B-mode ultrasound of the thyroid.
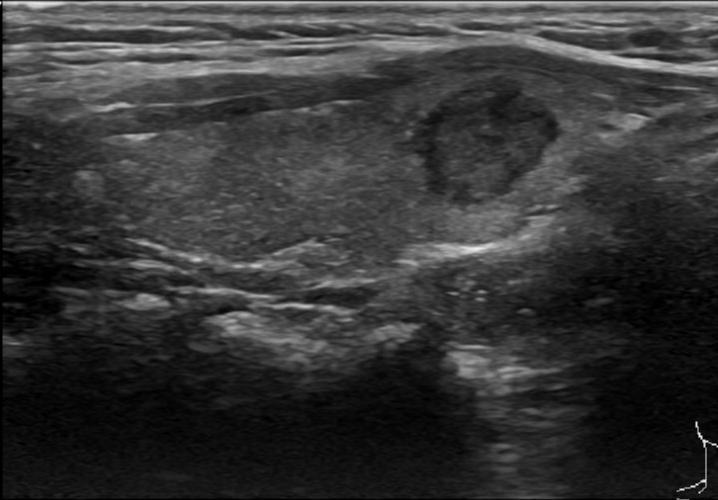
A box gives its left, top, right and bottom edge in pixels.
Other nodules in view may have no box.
{"nodules": [{"box": [402, 65, 563, 217]}], "biopsy": "malignant"}